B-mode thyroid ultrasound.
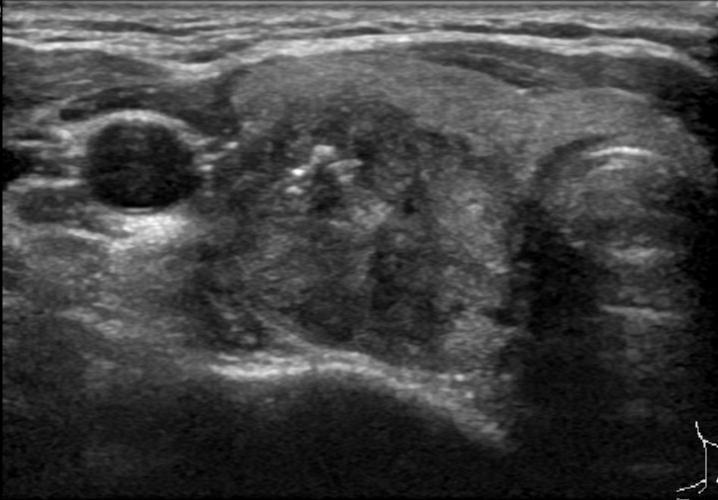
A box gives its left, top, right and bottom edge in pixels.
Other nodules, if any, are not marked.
Malignant nodule (biopsy-confirmed): [203, 85, 538, 394].